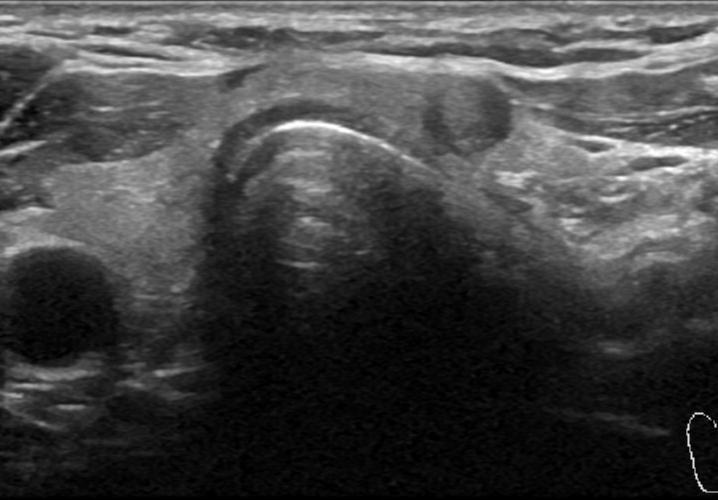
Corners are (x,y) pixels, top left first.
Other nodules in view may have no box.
Grey-scale thyroid ultrasound image.
Finding: A nodule lies at (422,69) to (518,167). Its width is about an eighth of the image's.
Outcome: Malignant.